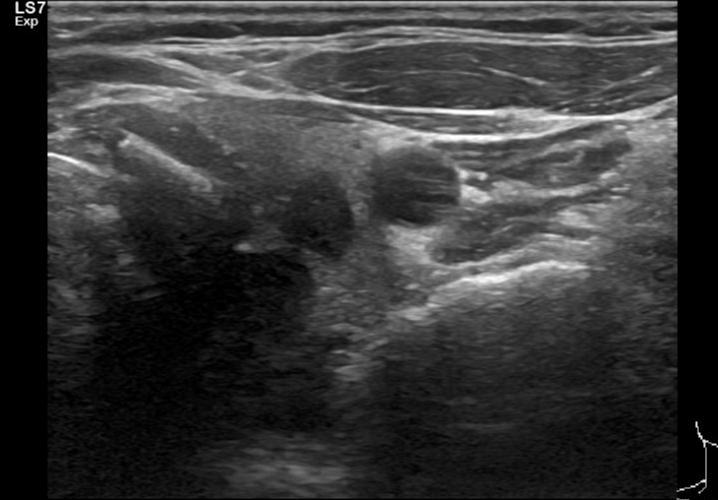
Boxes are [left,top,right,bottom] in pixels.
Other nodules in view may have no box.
This is a B-mode ultrasound image of the thyroid gland.
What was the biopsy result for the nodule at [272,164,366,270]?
It was malignant on biopsy.